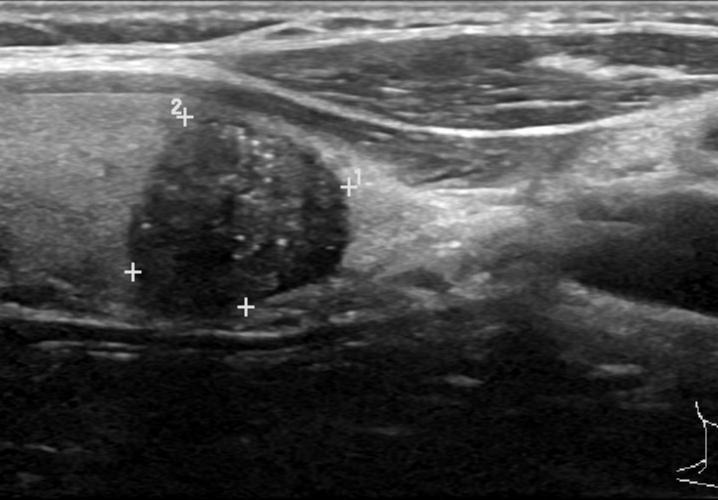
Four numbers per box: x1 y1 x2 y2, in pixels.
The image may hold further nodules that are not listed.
Thyroid sonogram, B-mode.
Nodule: (127 115 356 300)
Biopsy result: malignant